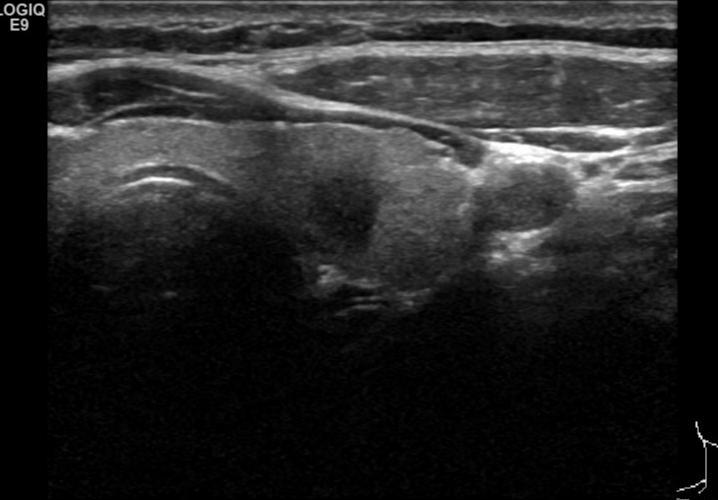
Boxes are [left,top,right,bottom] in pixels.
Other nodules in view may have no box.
Neck ultrasound showing the thyroid, grey scale.
{"nodules": [{"box": [300,150,383,274]}], "biopsy": "malignant"}